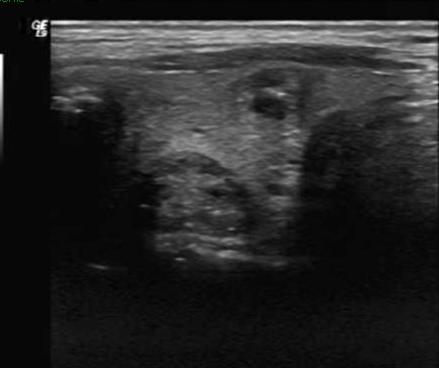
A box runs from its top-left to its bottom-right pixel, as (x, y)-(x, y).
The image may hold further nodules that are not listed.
Grey-scale thyroid ultrasound image.
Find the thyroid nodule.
At (238, 63)-(329, 123).
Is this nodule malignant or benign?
Biopsy showed a malignant nodule.